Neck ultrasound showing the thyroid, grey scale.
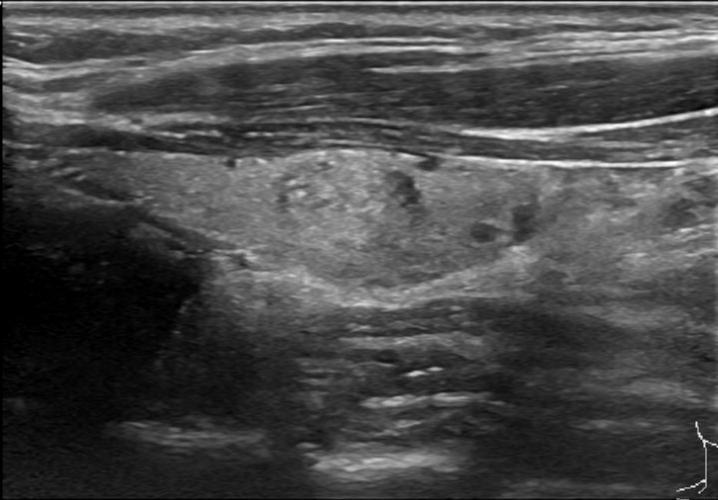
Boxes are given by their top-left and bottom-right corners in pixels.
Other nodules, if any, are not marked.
Findings: Thyroid nodule at (268,143) to (434,248).
Pathology: Benign.